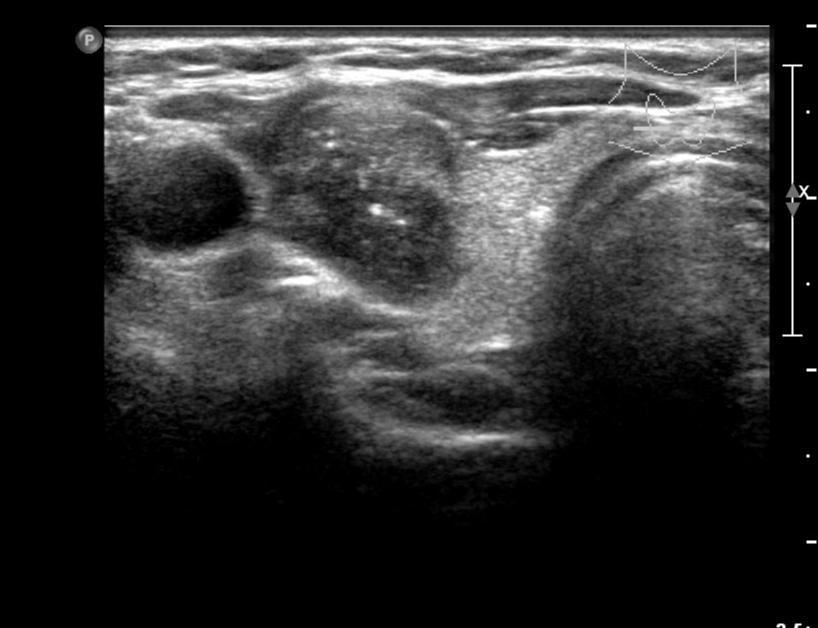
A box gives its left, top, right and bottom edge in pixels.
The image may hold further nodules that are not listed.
B-mode thyroid ultrasound.
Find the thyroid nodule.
[267, 78, 460, 308]
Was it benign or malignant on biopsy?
It was malignant on biopsy.